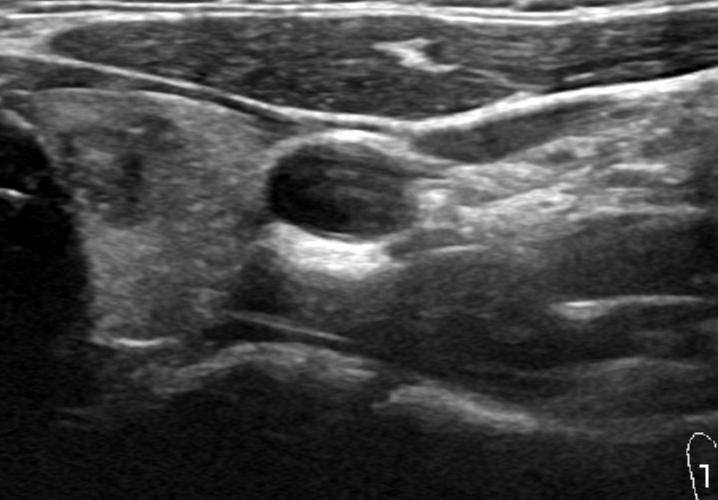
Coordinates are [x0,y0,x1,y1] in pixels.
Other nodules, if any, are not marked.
Neck ultrasound showing the thyroid, grey scale.
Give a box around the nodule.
The nodule is at [44,105,184,243].
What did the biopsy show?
Malignant.